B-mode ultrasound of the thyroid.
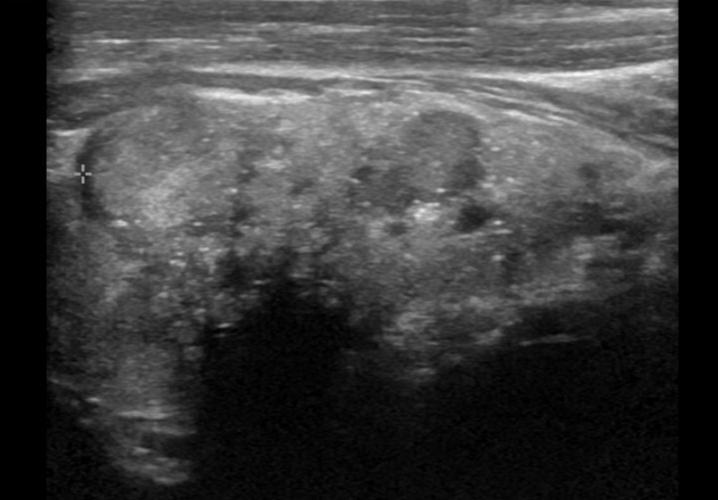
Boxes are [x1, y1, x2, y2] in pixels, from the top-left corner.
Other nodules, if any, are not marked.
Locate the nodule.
At [87, 88, 615, 322].
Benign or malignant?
Malignant on biopsy.